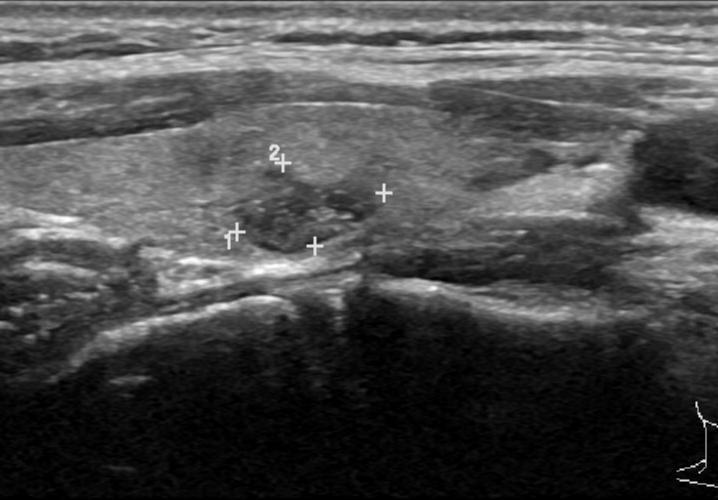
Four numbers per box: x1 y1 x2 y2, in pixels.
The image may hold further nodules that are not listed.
Neck ultrasound showing the thyroid, grey scale.
Findings: Thyroid nodule at (238 172 378 254).
Pathology: Benign.